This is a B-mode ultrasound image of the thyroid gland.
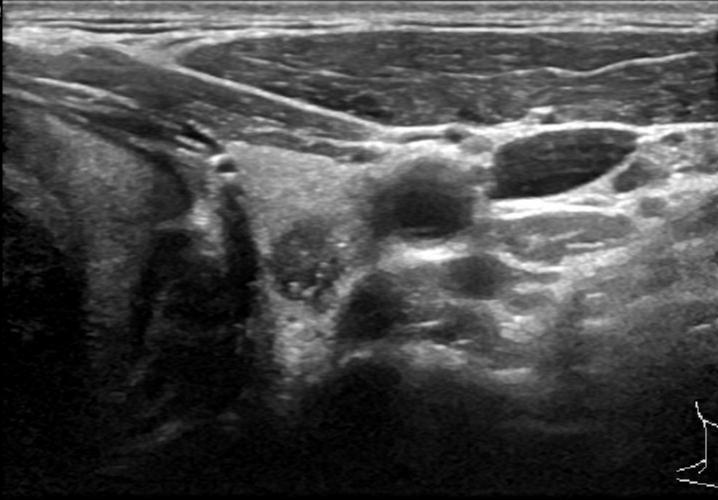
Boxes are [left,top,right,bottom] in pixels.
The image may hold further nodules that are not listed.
{"nodules": [{"box": [263,208,346,314]}], "biopsy": "malignant"}